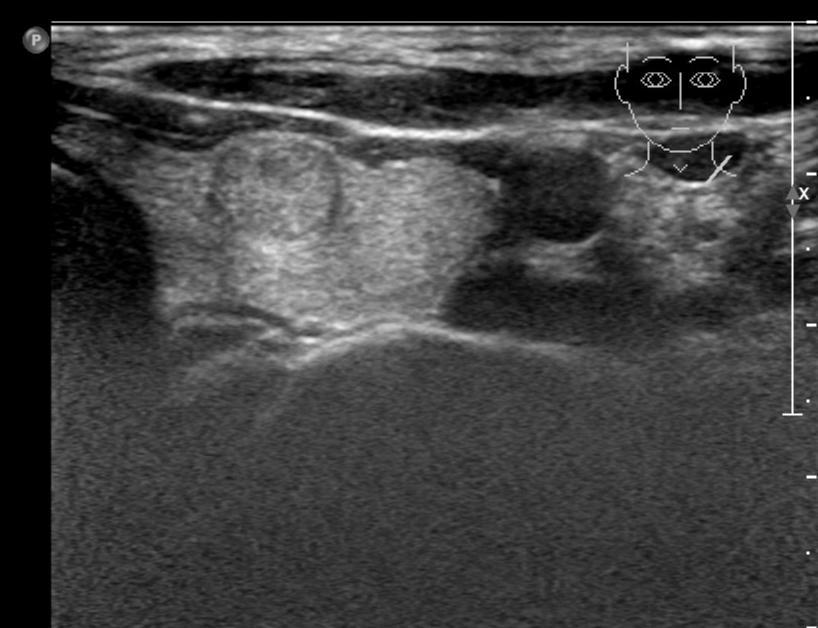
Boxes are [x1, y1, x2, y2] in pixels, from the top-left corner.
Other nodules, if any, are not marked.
Grey-scale thyroid ultrasound image.
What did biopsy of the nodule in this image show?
Benign on biopsy.
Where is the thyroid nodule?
[204, 123, 351, 251]